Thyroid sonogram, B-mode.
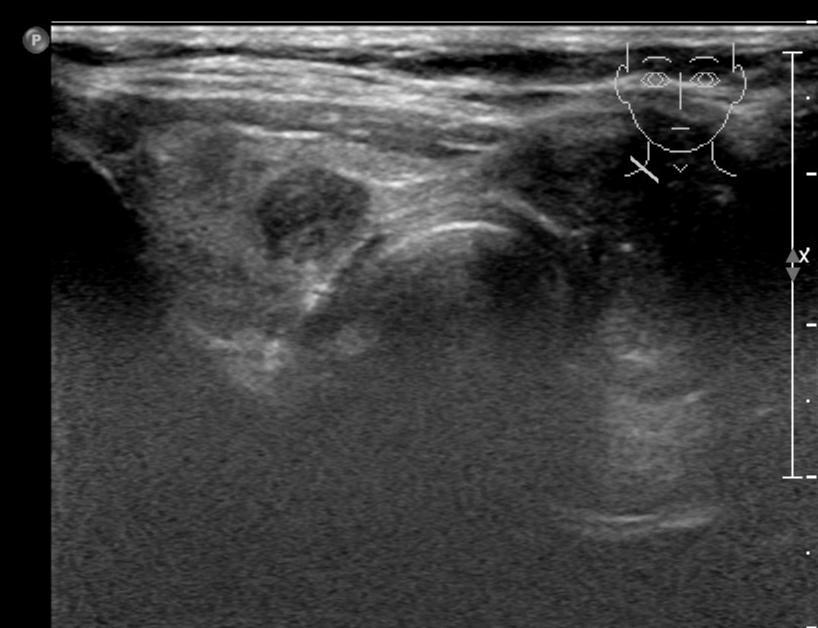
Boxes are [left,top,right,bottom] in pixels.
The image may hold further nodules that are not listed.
A malignant thyroid nodule, confirmed by biopsy, at [245,154,380,276].